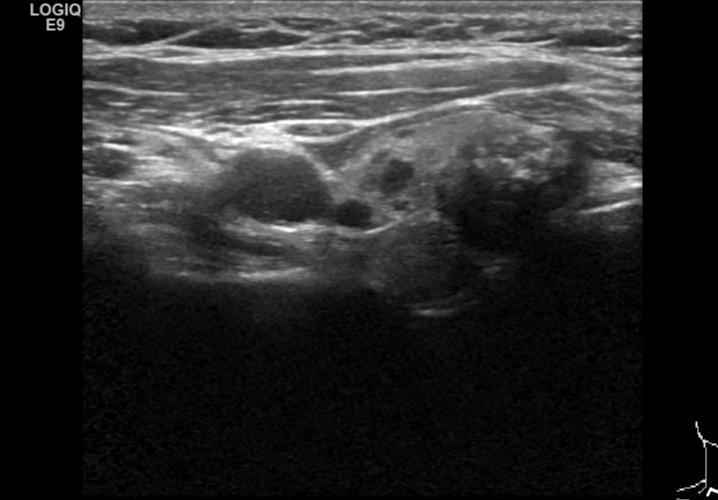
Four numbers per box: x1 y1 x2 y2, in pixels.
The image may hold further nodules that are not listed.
This is a B-mode ultrasound image of the thyroid gland.
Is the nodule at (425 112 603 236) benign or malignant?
Malignant.